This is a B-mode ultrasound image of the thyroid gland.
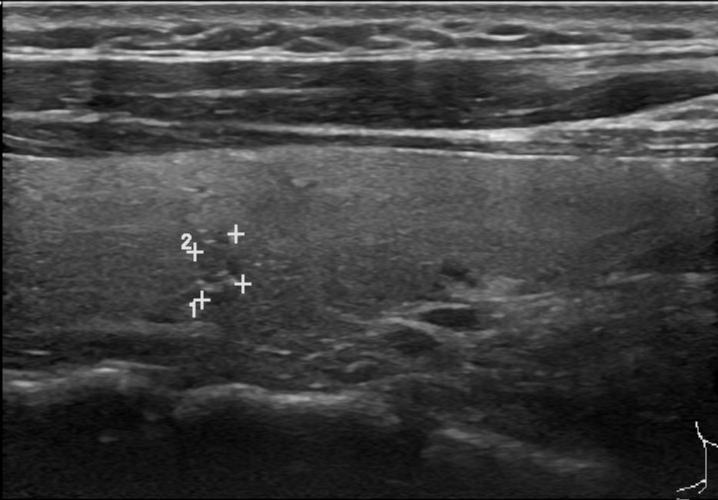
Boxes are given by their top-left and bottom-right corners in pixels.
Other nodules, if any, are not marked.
Benign nodule (biopsy-confirmed): (196,227) to (240,307).